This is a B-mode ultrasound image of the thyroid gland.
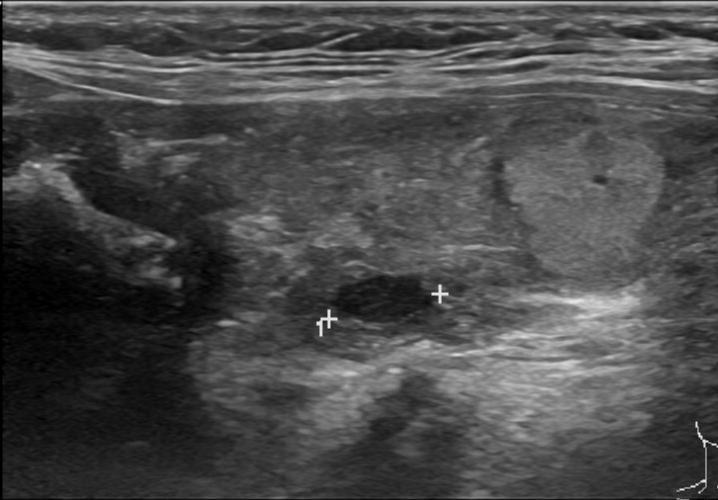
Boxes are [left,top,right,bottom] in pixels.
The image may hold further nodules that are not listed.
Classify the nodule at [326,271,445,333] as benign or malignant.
Biopsy showed a benign nodule.